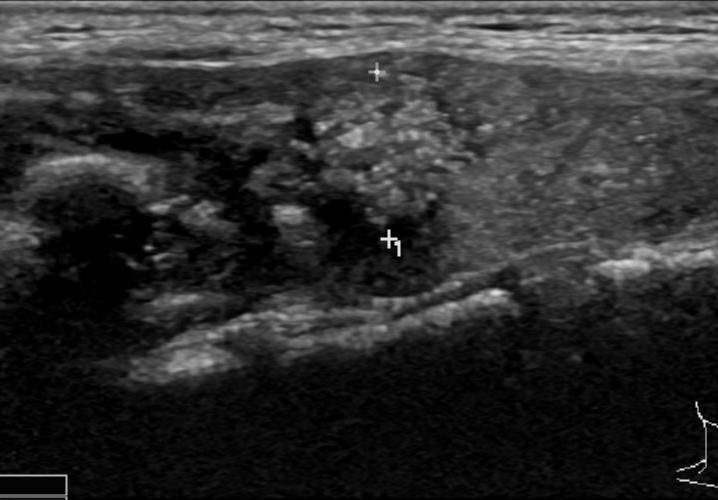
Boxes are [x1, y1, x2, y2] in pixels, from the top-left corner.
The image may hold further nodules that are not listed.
B-mode ultrasound of the thyroid.
Ultrasound: A thyroid nodule occupies [284, 71, 482, 226]. It spans about a quarter of the image width.
Biopsy: Malignant.